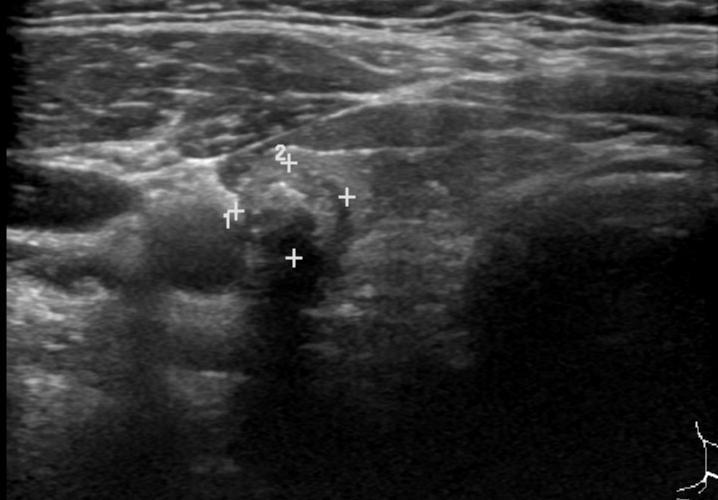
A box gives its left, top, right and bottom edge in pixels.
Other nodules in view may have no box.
Thyroid sonogram, B-mode.
Location: [236, 161, 342, 255]
Pathology: malignant